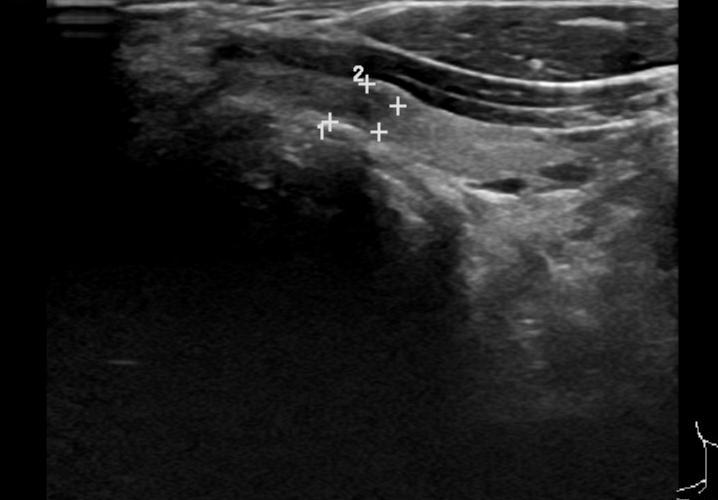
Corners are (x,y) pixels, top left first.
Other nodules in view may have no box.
Ultrasound of the thyroid gland, two-dimensional grey-scale view.
A benign thyroid nodule, confirmed by biopsy, at (329,85) to (394,127).